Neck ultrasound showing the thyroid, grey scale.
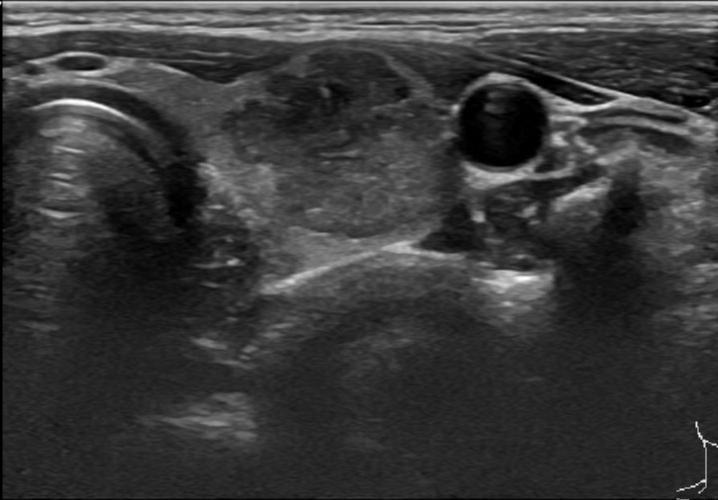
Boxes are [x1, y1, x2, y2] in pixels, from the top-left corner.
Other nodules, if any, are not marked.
nodule box: [209, 37, 450, 240]
biopsy: malignant